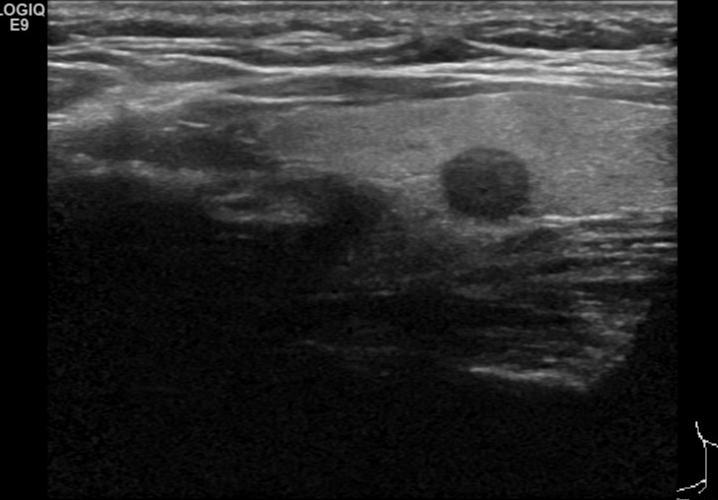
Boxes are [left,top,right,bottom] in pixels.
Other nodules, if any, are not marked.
Ultrasound of the thyroid gland, two-dimensional grey-scale view.
A nodule lies at [430,136,538,227]. Its width is about a sixth of the image's. Malignant on biopsy.